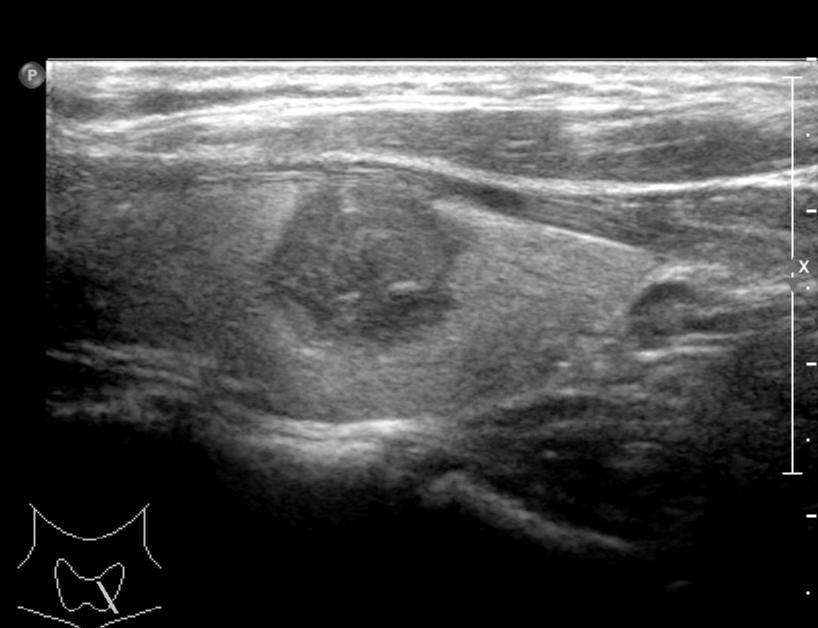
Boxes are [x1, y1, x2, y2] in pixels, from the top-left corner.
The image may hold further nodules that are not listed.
B-mode ultrasound of the thyroid.
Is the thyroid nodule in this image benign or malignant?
Malignant on biopsy.
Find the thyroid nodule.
At [246, 160, 485, 343].